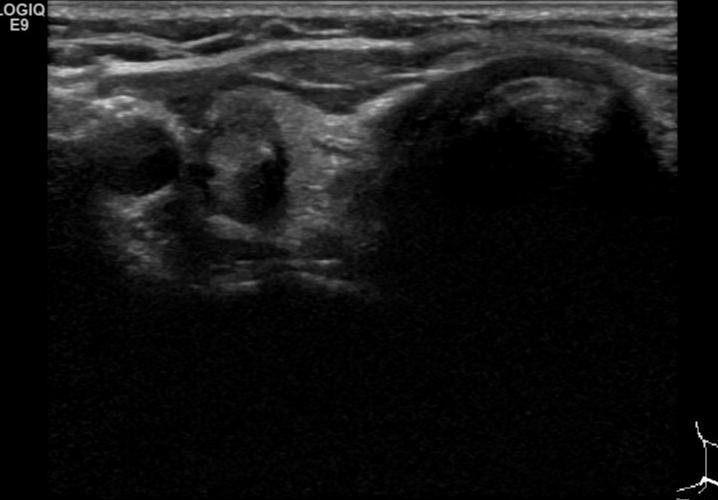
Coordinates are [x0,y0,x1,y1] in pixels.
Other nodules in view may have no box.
B-mode thyroid ultrasound.
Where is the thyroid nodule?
The nodule is at [183,91,301,242].
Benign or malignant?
Biopsy showed a malignant nodule.